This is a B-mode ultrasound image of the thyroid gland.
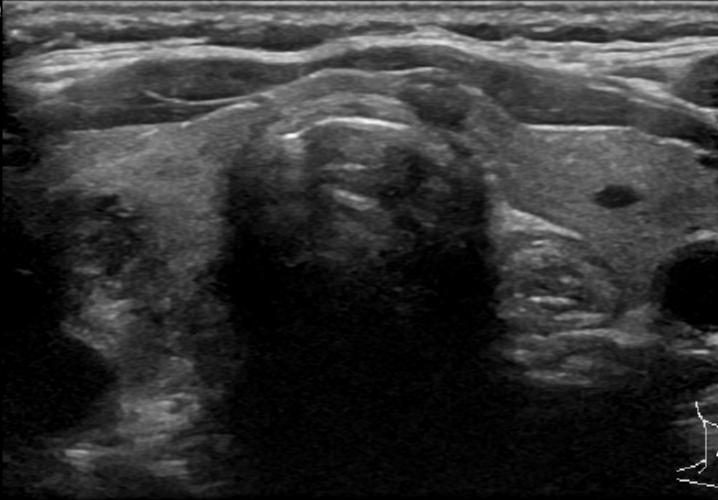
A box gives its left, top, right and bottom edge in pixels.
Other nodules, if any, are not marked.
Pathology: malignant
Location: [393, 63, 488, 140]